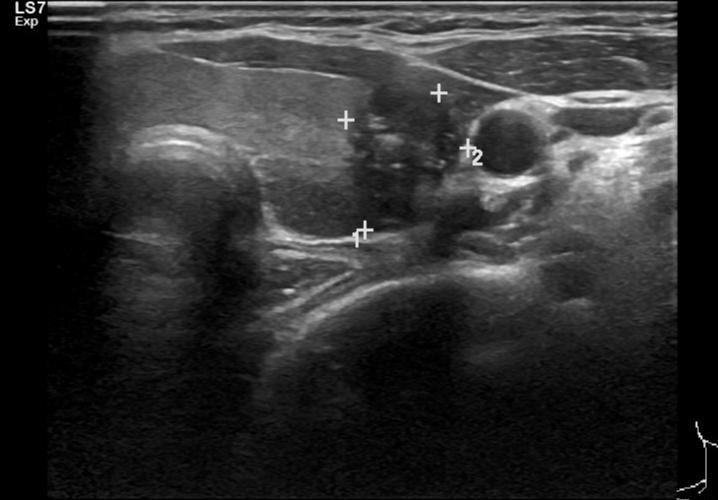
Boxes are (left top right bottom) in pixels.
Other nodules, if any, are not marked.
B-mode thyroid ultrasound.
A thyroid nodule is seen at (346 75 461 228). Malignant on biopsy.